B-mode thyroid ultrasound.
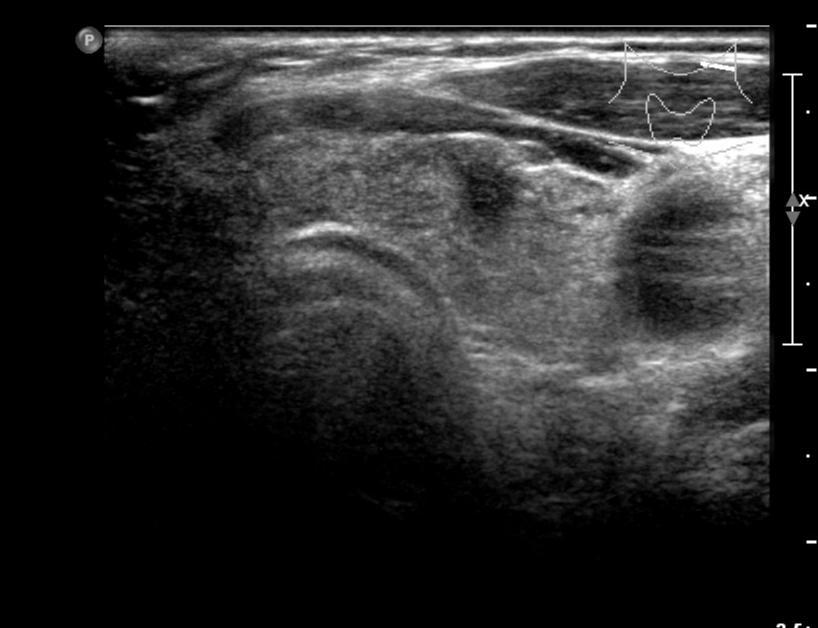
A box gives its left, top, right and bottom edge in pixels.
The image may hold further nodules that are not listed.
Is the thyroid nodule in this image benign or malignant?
Malignant.
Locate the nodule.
[449, 149, 526, 245]